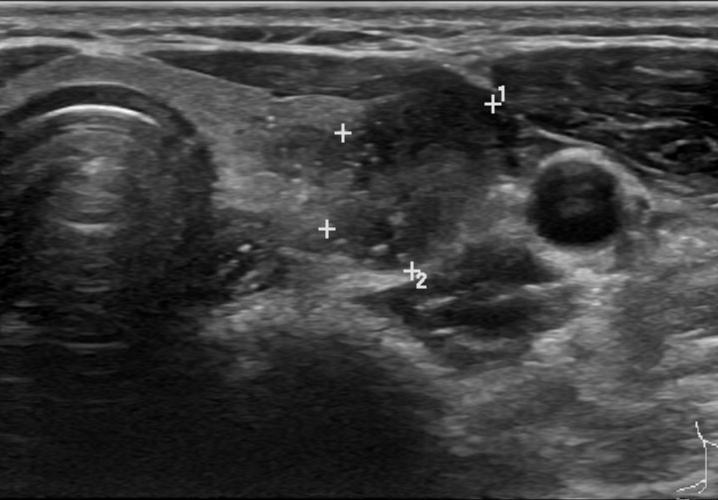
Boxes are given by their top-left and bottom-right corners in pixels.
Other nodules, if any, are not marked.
Ultrasound of the thyroid gland, two-dimensional grey-scale view.
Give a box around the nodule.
The nodule is at (332,70) to (529,280).
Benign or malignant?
It was malignant on biopsy.